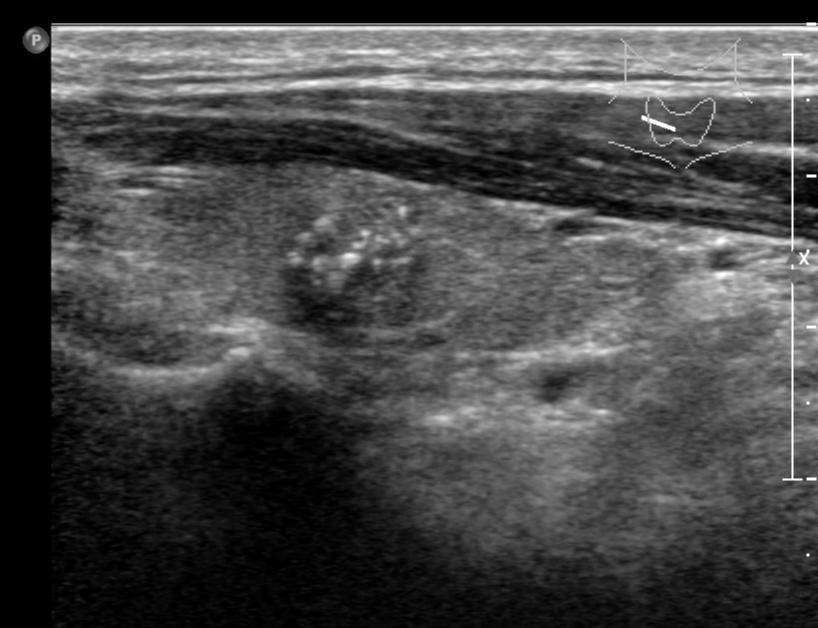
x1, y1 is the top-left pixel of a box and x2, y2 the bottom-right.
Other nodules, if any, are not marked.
Thyroid sonogram, B-mode.
biopsy: malignant
nodule box: (x1=276 y1=198 x2=435 y2=323)